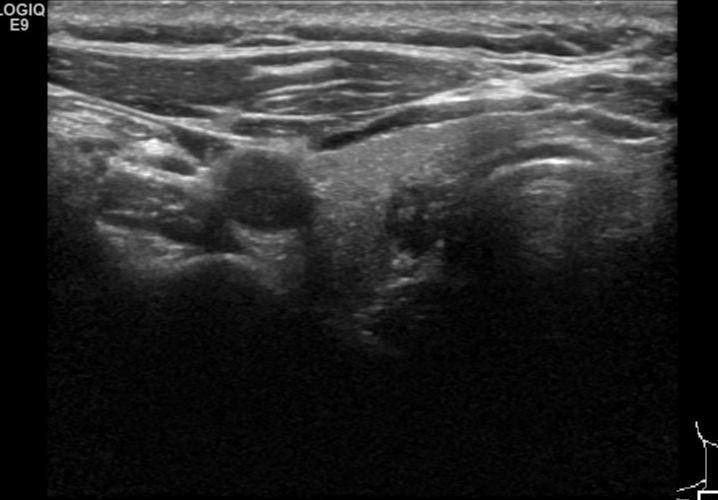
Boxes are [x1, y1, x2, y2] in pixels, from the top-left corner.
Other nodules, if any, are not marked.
B-mode thyroid ultrasound.
A malignant thyroid nodule, confirmed by biopsy, at [382, 176, 461, 271].